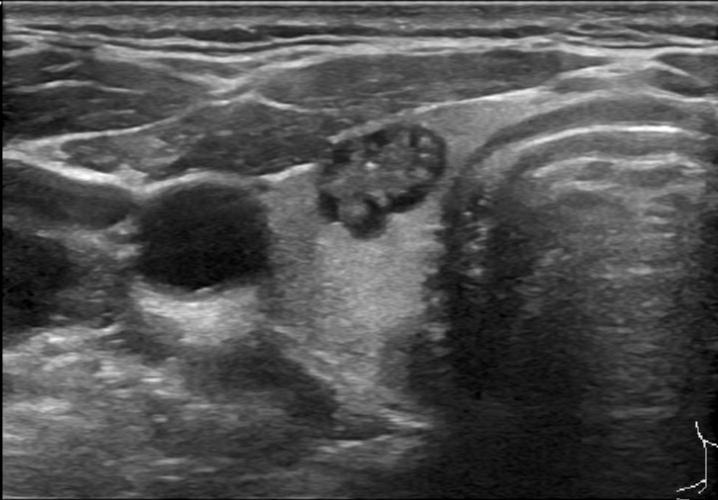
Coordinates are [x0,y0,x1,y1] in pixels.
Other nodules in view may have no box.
Thyroid sonogram, B-mode.
Findings: A thyroid nodule occupies [315,117,450,251]. Its width is about a fifth of the image's.
Pathology: Malignant.